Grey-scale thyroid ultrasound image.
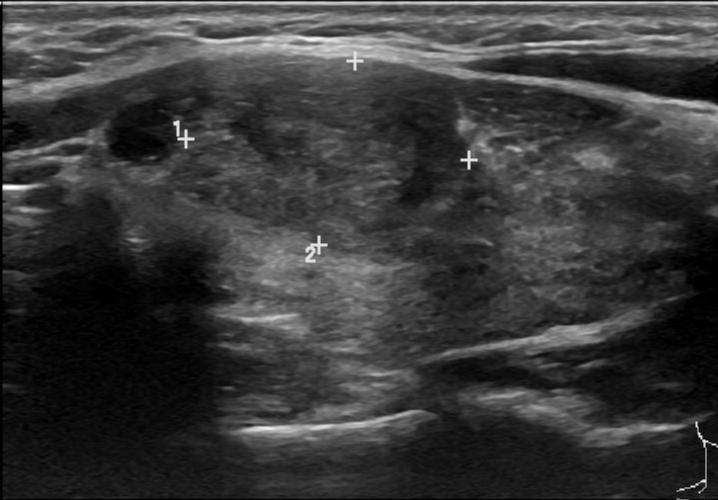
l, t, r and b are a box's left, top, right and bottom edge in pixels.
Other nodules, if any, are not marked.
Thyroid nodule at (l=183, t=65, r=460, b=230). It spans about two fifths of the image width. Biopsy confirmed a malignant nodule.